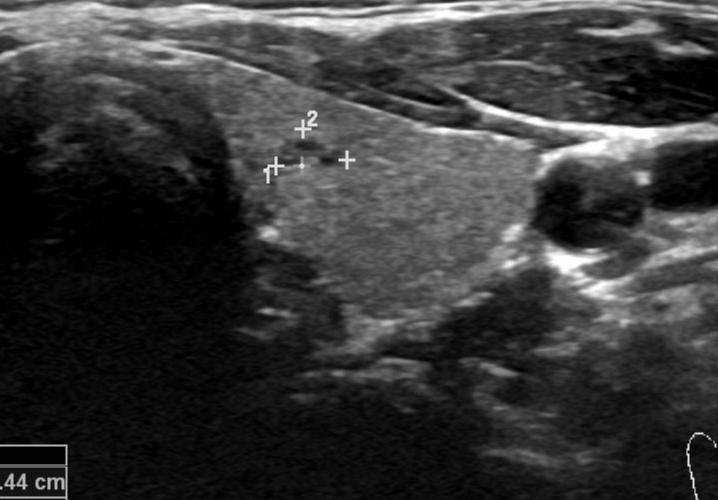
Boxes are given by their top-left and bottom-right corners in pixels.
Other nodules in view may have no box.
Still image from a thyroid ultrasound examination.
At (277,133) to (329,168) there is a thyroid nodule that proved benign on biopsy.